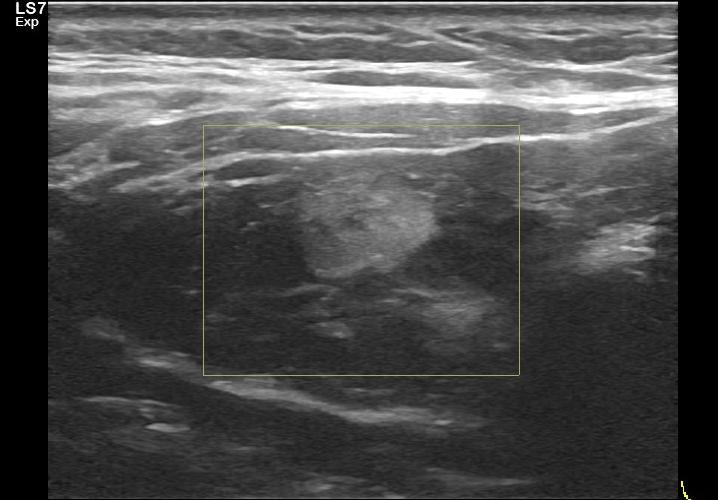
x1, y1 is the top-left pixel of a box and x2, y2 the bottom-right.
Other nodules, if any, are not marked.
Thyroid sonogram, B-mode.
Thyroid nodule at (x1=287 y1=171 x2=454 y2=291). Its width is about a quarter of the image's. Biopsy showed it to be benign.